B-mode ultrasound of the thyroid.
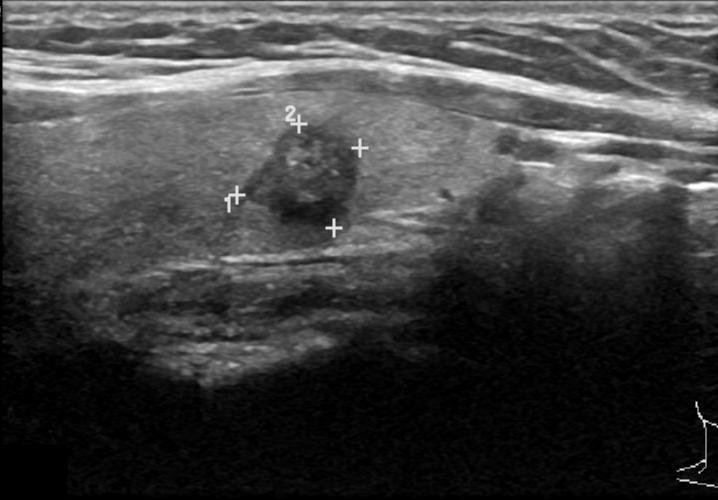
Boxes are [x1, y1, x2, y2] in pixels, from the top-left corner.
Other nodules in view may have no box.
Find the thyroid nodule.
[247, 130, 358, 227]
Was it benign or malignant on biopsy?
Malignant on biopsy.